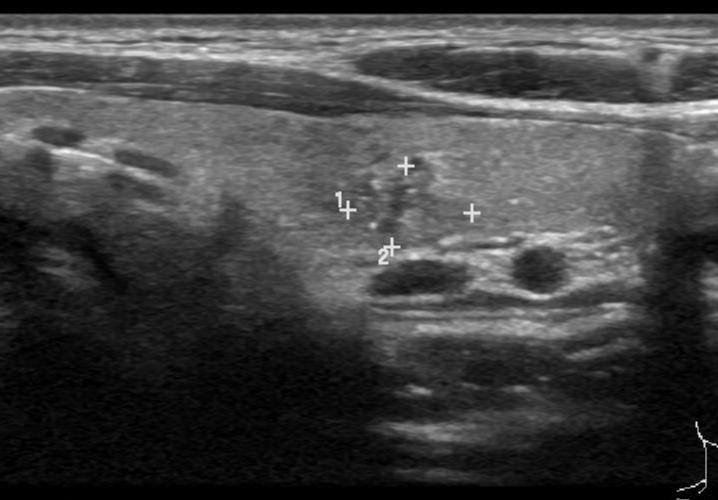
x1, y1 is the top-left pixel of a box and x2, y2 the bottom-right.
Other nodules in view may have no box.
Neck ultrasound showing the thyroid, grey scale.
A thyroid nodule is seen at (x1=348 y1=156 x2=469 y2=241). Biopsy showed it to be malignant.